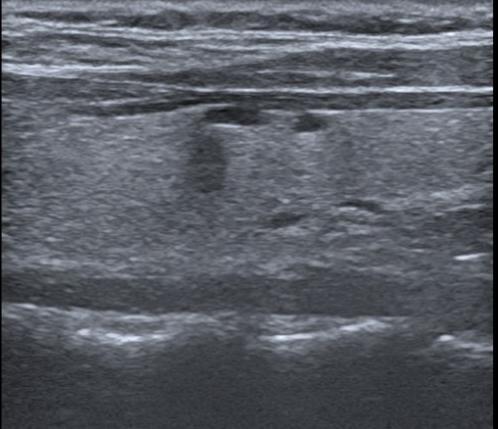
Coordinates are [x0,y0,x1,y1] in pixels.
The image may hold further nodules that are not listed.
Neck ultrasound showing the thyroid, grey scale.
{"nodules": [{"box": [176,130,236,200]}], "biopsy": "malignant"}